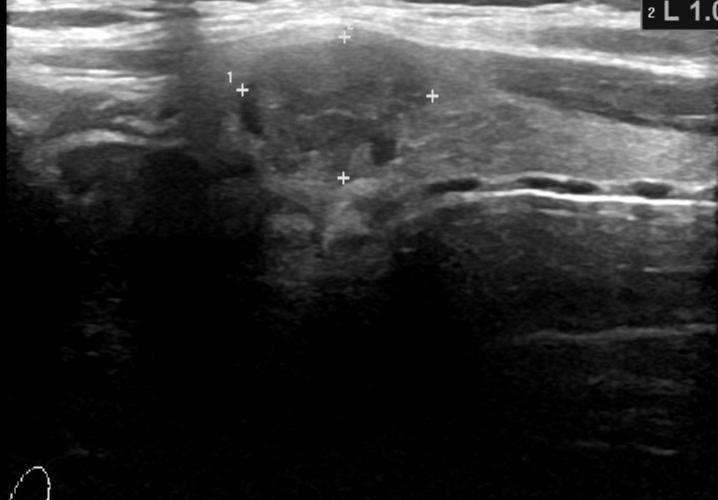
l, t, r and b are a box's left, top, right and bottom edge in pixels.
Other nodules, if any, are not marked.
This is a B-mode ultrasound image of the thyroid gland.
Ultrasound: There is a thyroid nodule at (l=240, t=29, r=425, b=184).
Biopsy: Malignant nodule.